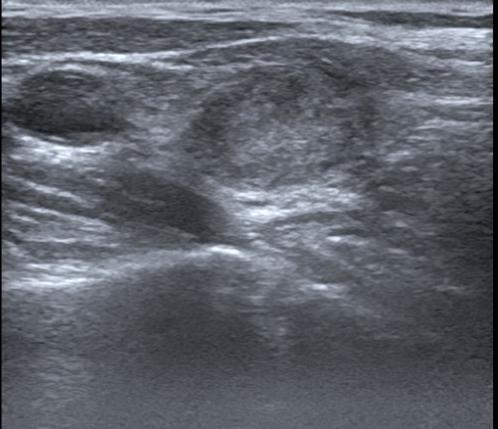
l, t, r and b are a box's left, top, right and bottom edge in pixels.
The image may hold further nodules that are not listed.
Neck ultrasound showing the thyroid, grey scale.
At (l=178, t=53, r=404, b=203) there is a thyroid nodule that proved malignant on biopsy.